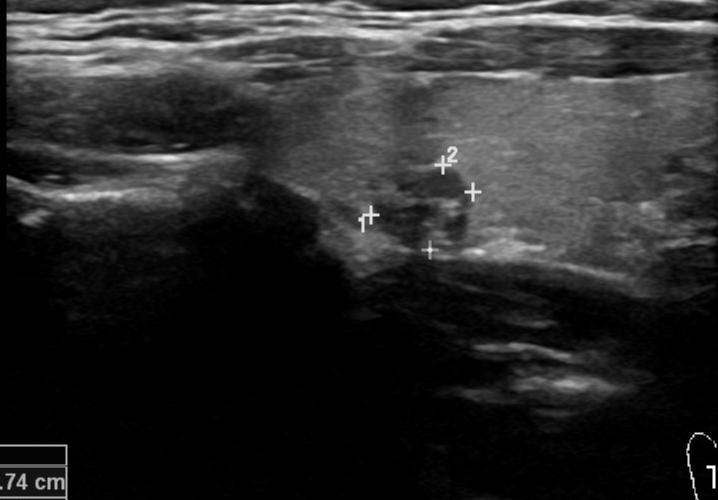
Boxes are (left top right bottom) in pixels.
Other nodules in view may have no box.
Thyroid sonogram, B-mode.
There is a thyroid nodule at (369 166 464 246). Biopsy showed it to be malignant.